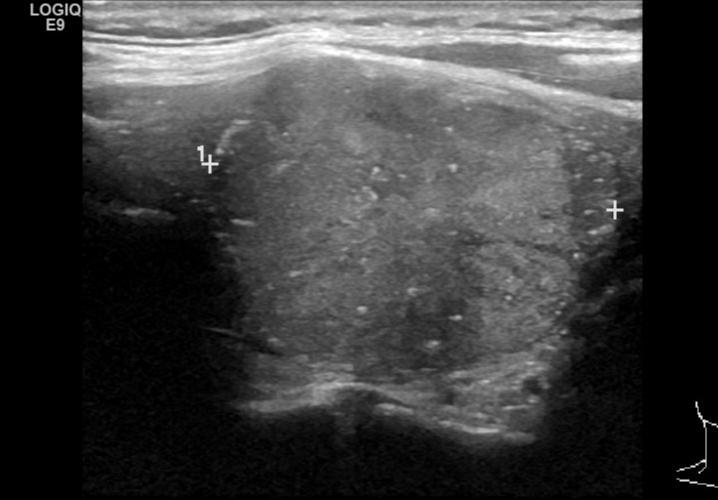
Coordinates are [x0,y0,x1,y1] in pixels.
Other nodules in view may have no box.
This is a B-mode ultrasound image of the thyroid gland.
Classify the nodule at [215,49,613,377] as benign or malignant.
Malignant on biopsy.